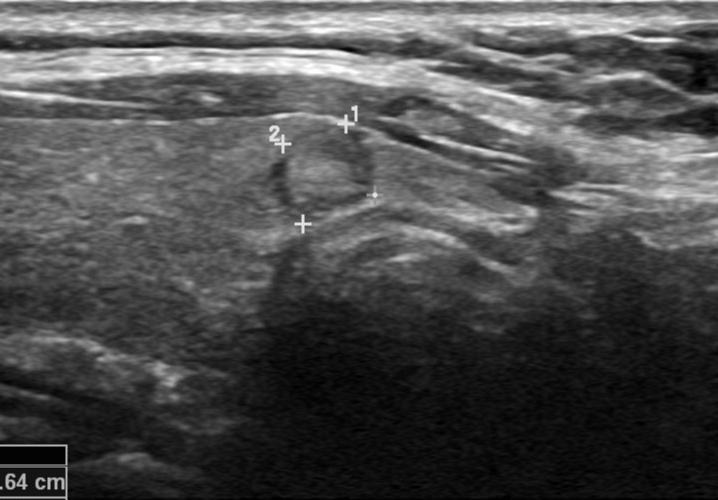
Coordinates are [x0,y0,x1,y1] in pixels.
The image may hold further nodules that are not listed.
Ultrasound of the thyroid gland, two-dimensional grey-scale view.
{"nodules": [{"box": [270,124,376,217]}], "biopsy": "benign"}